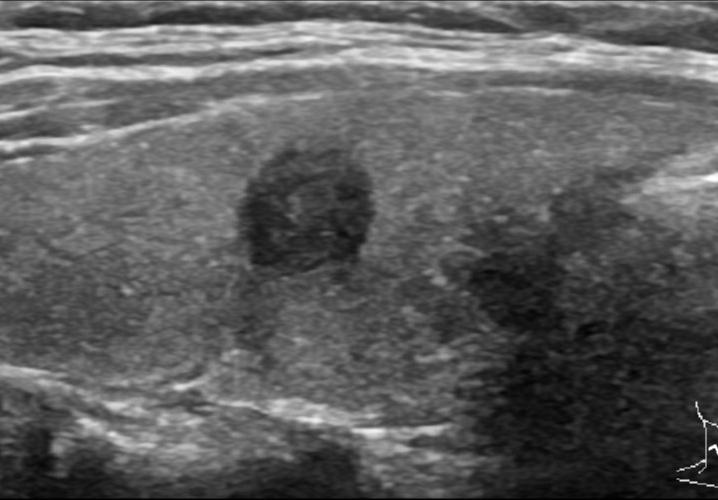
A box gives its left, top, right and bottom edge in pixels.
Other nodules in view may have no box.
Thyroid sonogram, B-mode.
The nodule is at [232, 130, 389, 284]. Malignant on biopsy.